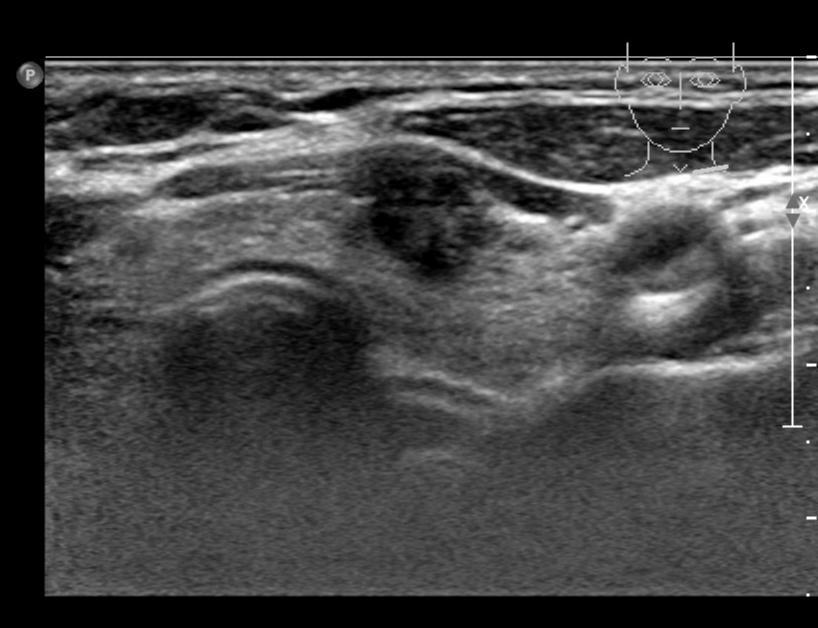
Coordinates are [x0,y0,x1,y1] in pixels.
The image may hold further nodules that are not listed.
Thyroid sonogram, B-mode.
Location: [340,144,499,286]
Pathology: malignant